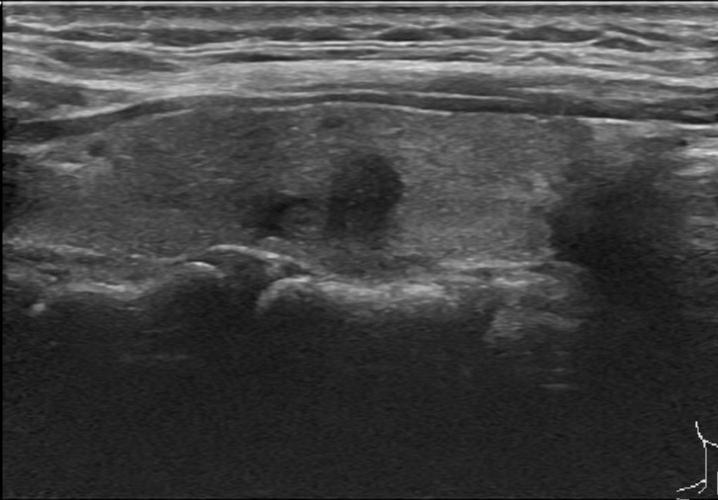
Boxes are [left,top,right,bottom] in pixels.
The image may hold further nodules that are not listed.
B-mode ultrasound of the thyroid.
There is a thyroid nodule at [322,146,411,254]. Biopsy confirmed a malignant nodule.